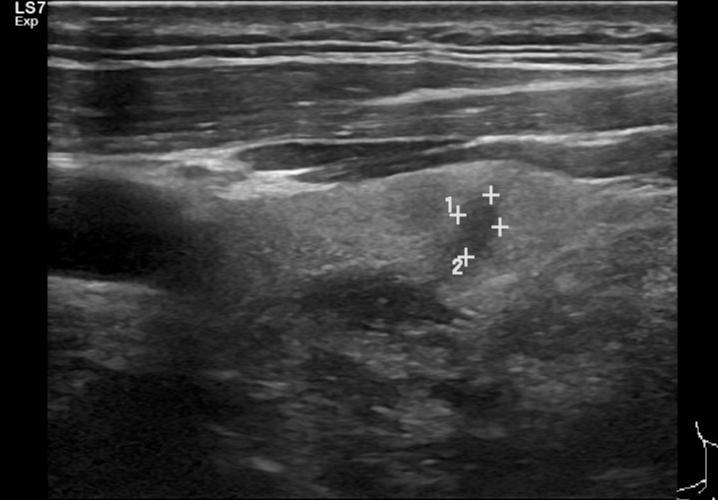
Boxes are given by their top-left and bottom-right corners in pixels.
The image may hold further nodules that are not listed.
B-mode thyroid ultrasound.
Biopsy-proven malignant nodule at (454,191) to (502,255).